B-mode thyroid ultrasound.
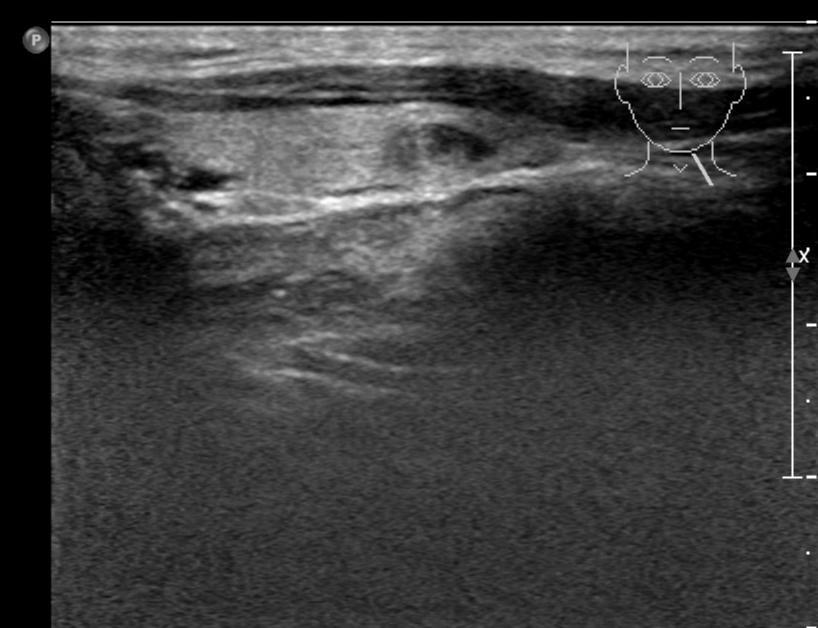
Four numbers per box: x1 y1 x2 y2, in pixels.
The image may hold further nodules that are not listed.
nodule box: (371 117 502 187)
biopsy: benign